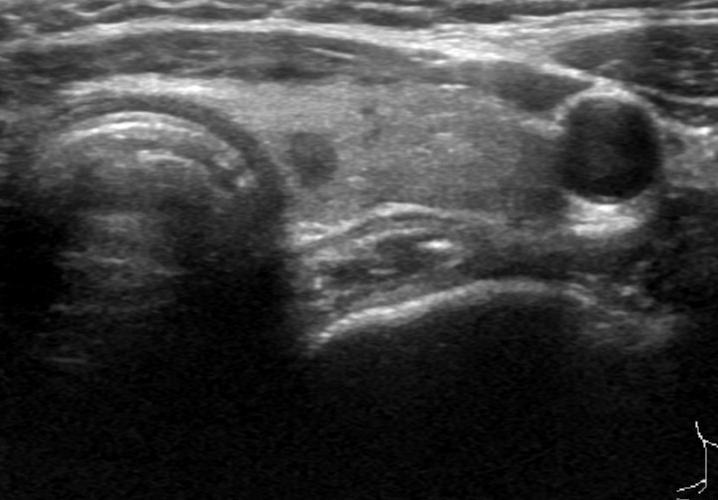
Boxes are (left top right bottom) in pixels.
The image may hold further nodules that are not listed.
Thyroid sonogram, B-mode.
FINDINGS
Thyroid nodule at (276 118 353 202).
BIOPSY
Malignant.